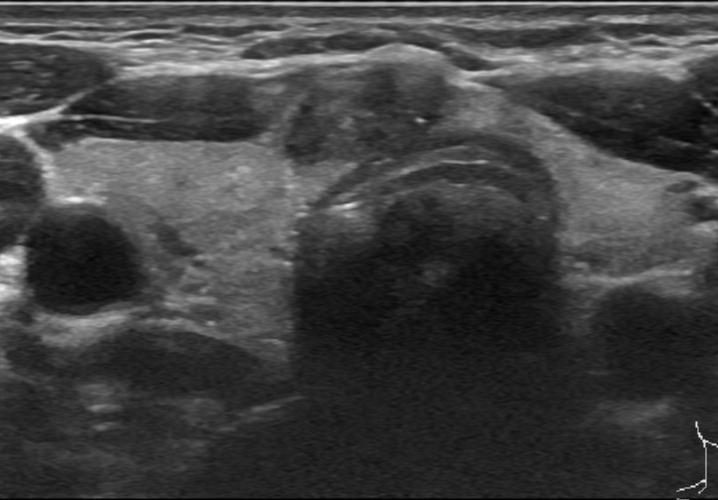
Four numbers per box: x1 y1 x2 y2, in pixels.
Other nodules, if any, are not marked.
Thyroid sonogram, B-mode.
Malignant nodule (biopsy-confirmed): (278 56 456 171). It spans about a quarter of the image width.